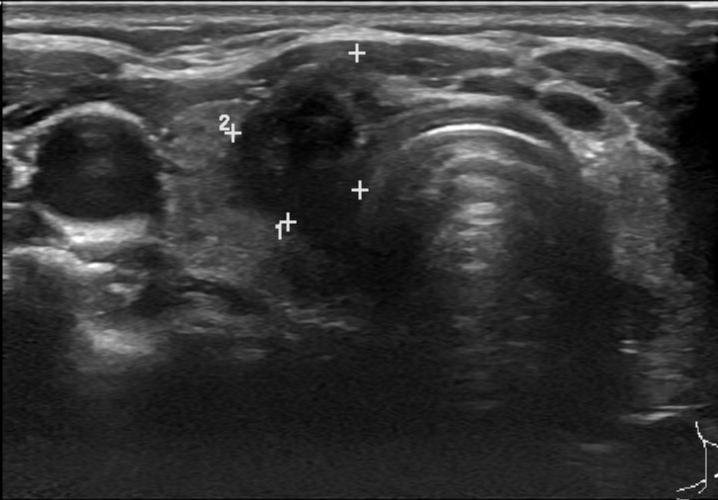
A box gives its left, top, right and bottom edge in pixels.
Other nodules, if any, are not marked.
This is a B-mode ultrasound image of the thyroid gland.
Location: [227, 53, 362, 224]
Pathology: malignant